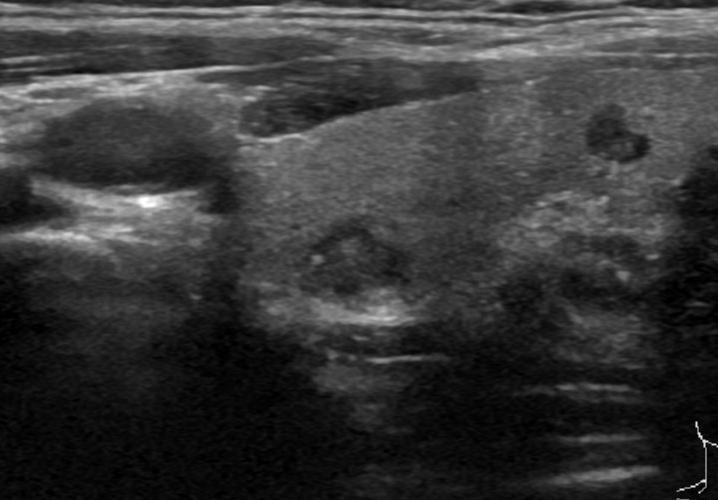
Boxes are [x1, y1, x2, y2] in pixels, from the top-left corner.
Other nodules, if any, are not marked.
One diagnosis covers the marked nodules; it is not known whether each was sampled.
Thyroid sonogram, B-mode.
Nodule 1: [287, 210, 425, 310]
Nodule 2: [579, 94, 653, 174]
Recorded diagnosis: benign (for the image as a whole)